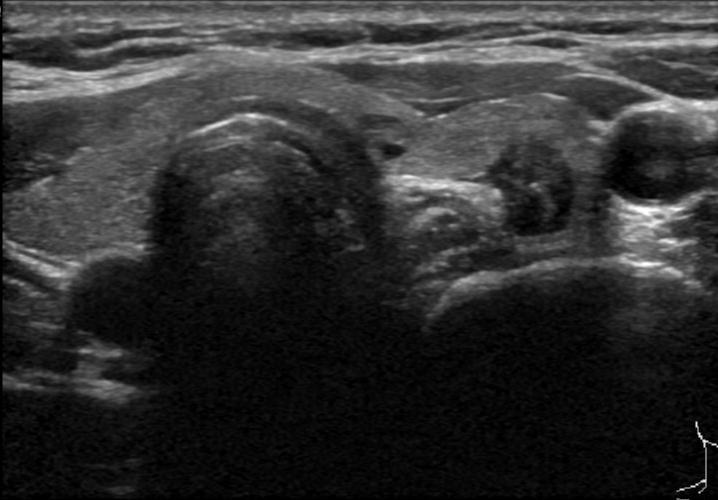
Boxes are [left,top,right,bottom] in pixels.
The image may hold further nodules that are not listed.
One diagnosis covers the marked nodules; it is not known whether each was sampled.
Grey-scale thyroid ultrasound image.
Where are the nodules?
Two nodules, left to right: [357,99,411,163]; [474,125,586,245].
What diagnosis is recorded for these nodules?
The diagnosis recorded for this image is malignant.